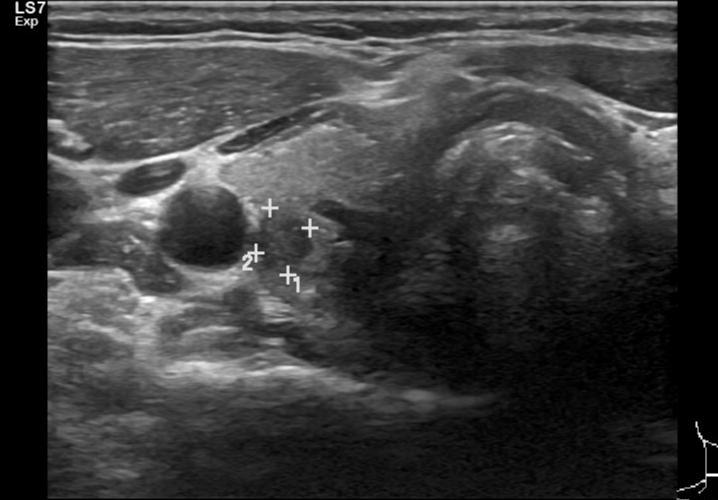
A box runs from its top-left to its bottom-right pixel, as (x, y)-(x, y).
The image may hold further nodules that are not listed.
Neck ultrasound showing the thyroid, grey scale.
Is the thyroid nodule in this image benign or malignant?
Malignant on biopsy.
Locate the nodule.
At (249, 211)-(317, 274).